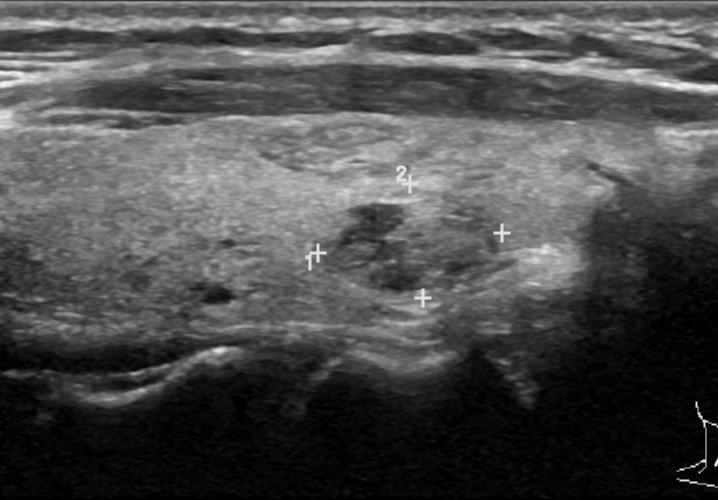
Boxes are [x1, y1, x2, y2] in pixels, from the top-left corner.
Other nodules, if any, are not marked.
Thyroid sonogram, B-mode.
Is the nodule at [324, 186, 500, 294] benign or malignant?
It was malignant on biopsy.